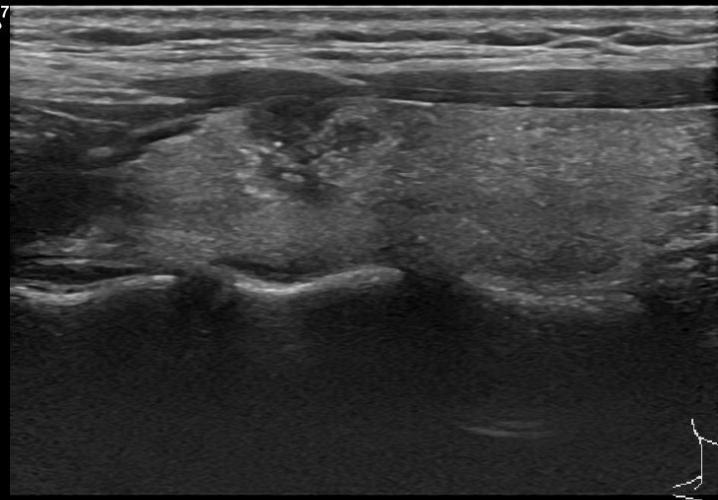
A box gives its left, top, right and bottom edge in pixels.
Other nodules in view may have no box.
B-mode ultrasound of the thyroid.
FINDINGS
Thyroid nodule at [224, 91, 406, 204].
BIOPSY
Malignant.